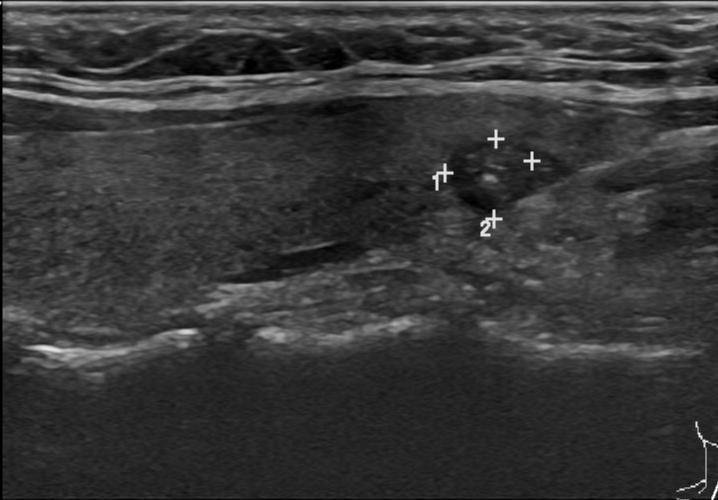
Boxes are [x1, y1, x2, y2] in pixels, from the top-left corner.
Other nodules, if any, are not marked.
Thyroid sonogram, B-mode.
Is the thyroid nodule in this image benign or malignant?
Malignant.
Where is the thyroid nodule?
At [449, 134, 531, 214].